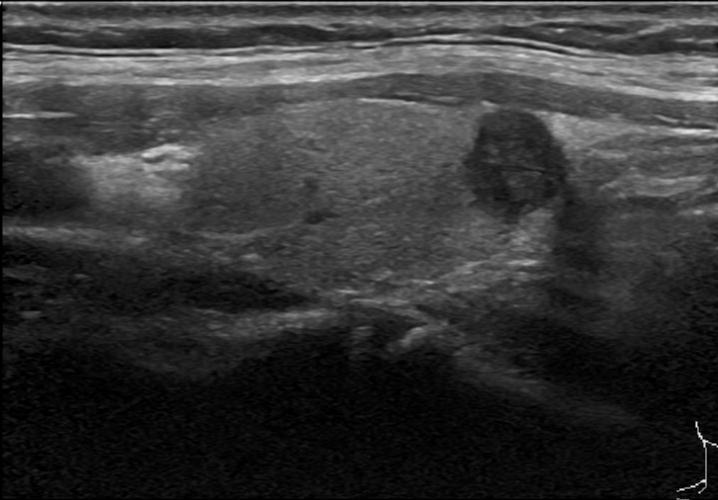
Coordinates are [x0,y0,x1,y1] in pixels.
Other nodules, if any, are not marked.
Thyroid sonogram, B-mode.
Biopsy result: malignant
Nodule: [458,103,582,228]